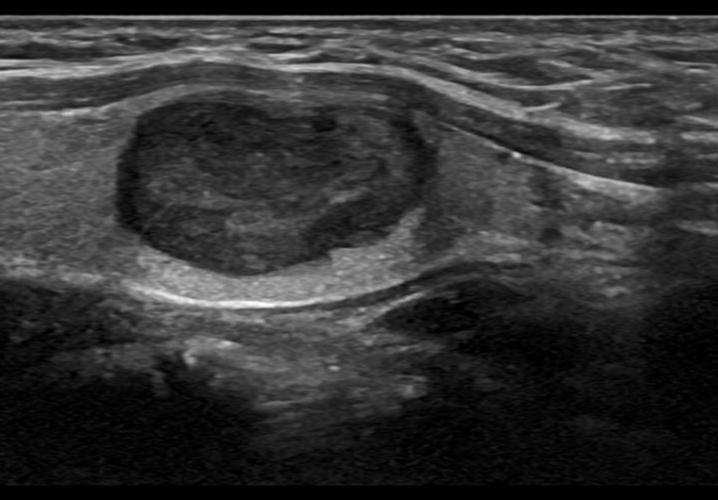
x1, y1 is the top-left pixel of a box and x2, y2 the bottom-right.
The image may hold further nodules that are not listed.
Grey-scale thyroid ultrasound image.
Biopsy-proven malignant nodule at (x1=111 y1=79 x2=450 y2=282). Its width is about half of the image's.